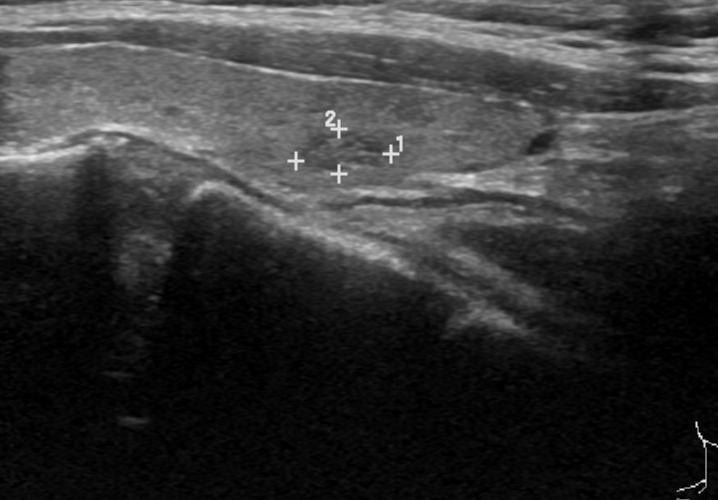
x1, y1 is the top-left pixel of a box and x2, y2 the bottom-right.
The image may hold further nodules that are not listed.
Ultrasound of the thyroid gland, two-dimensional grey-scale view.
Pathology: benign
Location: (x1=299 y1=129 x2=386 y2=174)